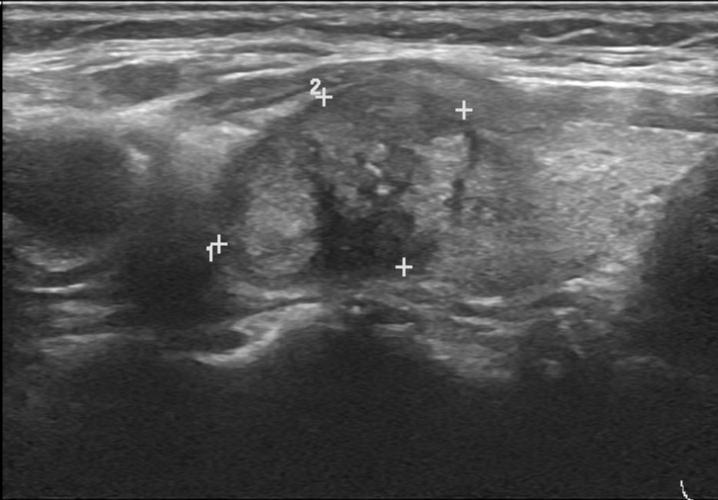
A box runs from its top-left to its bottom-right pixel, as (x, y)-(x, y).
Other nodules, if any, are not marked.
This is a B-mode ultrasound image of the thyroid gland.
Biopsy-proven malignant nodule at (217, 98)-(472, 298). Its width is about a third of the image's.